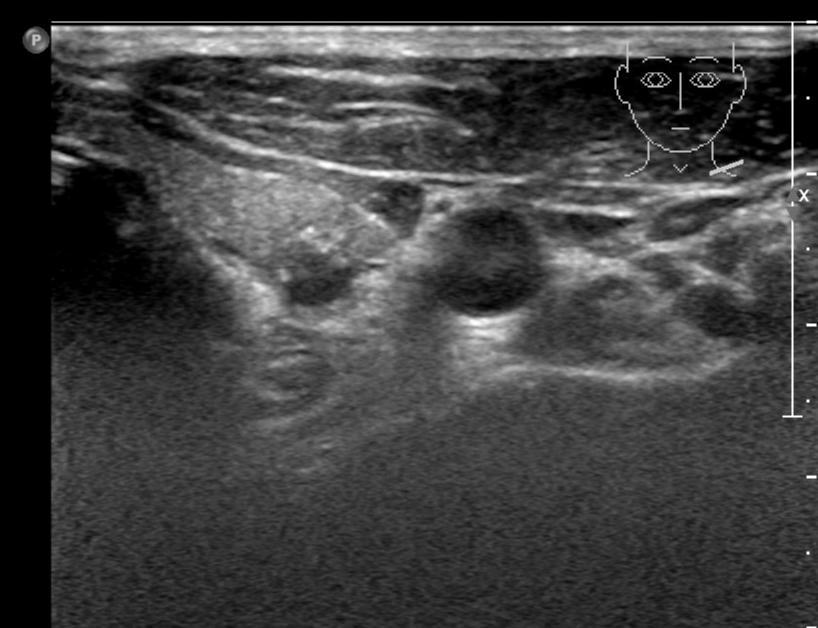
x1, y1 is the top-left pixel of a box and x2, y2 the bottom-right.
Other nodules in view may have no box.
Ultrasound of the thyroid gland, two-dimensional grey-scale view.
Finding: The nodule is at (x1=262 y1=210 x2=358 y2=309).
Outcome: Malignant nodule.